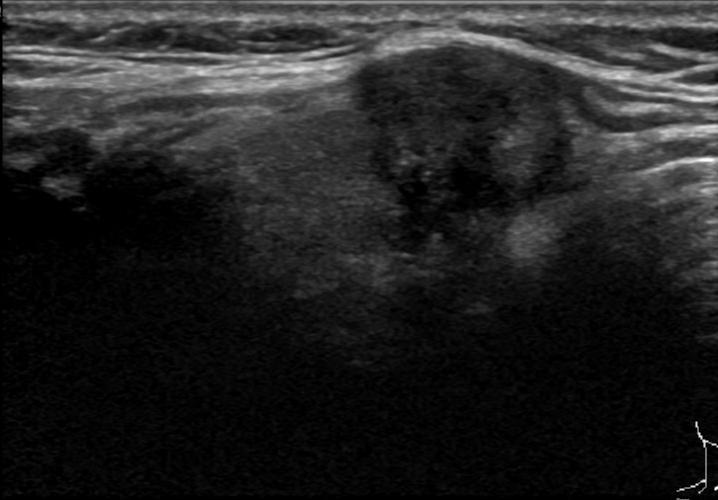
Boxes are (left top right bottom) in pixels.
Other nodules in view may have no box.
B-mode ultrasound of the thyroid.
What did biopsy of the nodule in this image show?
Biopsy showed a malignant nodule.
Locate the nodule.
At (345 39 585 262).